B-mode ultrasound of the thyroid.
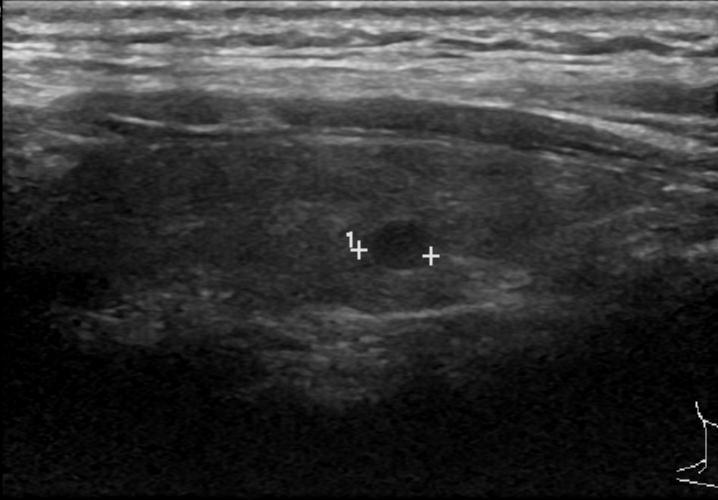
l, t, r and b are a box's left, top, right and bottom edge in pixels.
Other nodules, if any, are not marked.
Ultrasound: The nodule is at (l=365, t=219, r=422, b=283).
Biopsy: Benign nodule.